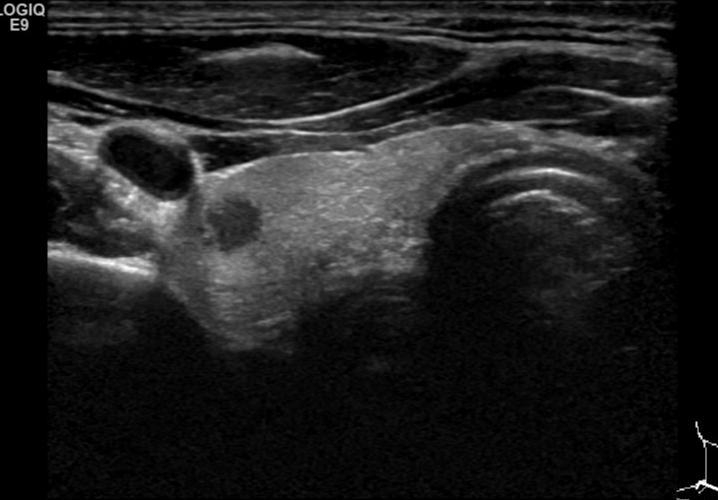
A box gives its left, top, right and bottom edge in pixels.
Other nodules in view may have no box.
This is a B-mode ultrasound image of the thyroid gland.
biopsy: benign
nodule box: [204, 193, 268, 260]